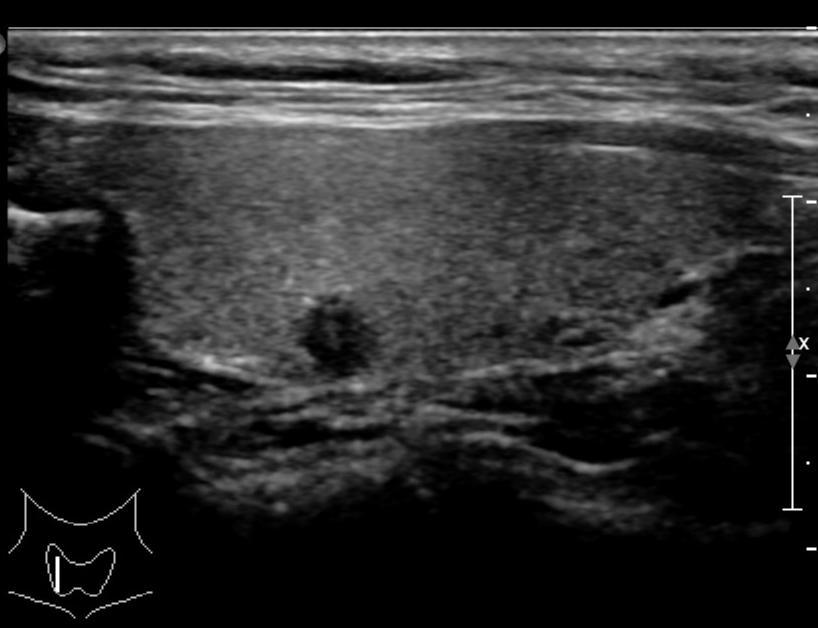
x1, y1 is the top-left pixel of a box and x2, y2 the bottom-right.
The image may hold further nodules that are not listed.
Neck ultrasound showing the thyroid, grey scale.
A thyroid nodule occupies (x1=282 y1=288 x2=395 y2=383). It spans about an eighth of the image width. Biopsy confirmed a malignant nodule.